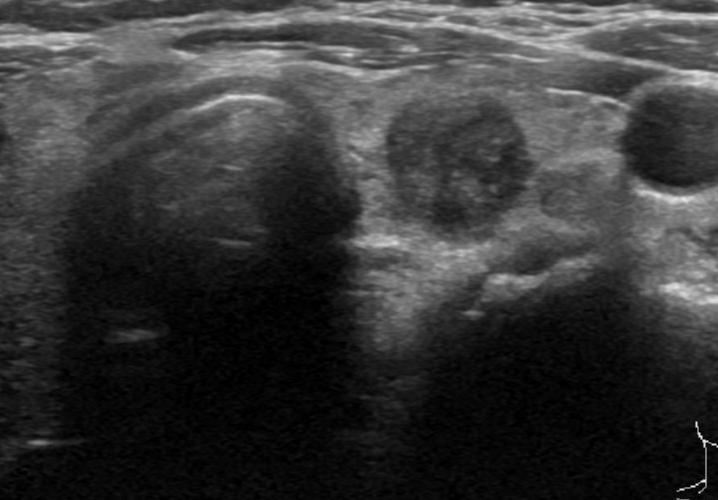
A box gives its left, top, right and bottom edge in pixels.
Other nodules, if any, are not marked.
Ultrasound of the thyroid gland, two-dimensional grey-scale view.
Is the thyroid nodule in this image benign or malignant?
Malignant on biopsy.
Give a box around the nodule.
The nodule is at [374, 83, 539, 243].